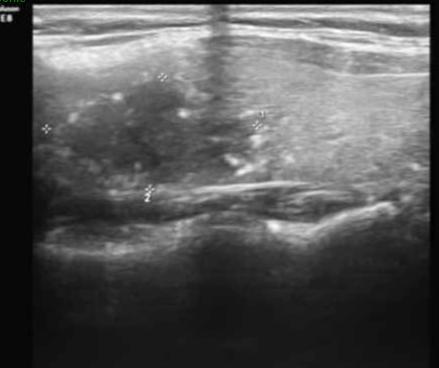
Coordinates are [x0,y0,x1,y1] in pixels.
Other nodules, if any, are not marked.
Ultrasound of the thyroid gland, two-dimensional grey-scale view.
{"nodules": [{"box": [50,85,262,189]}], "biopsy": "malignant"}